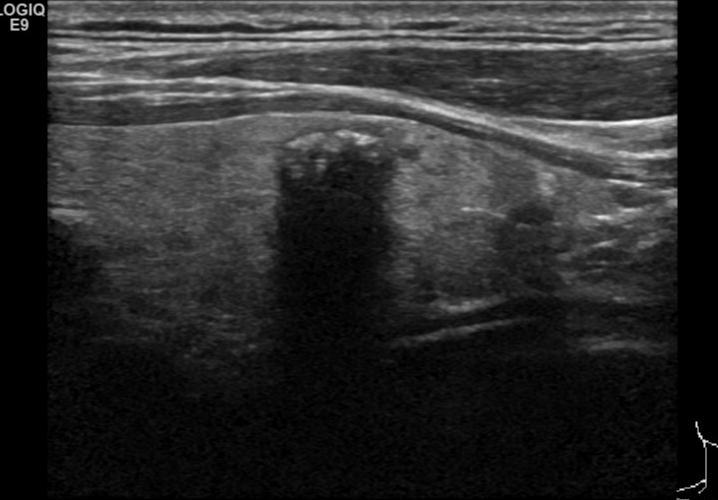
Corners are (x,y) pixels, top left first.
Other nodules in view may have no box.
Still image from a thyroid ultrasound examination.
Pathology: malignant
Location: (268,122) to (404,196)